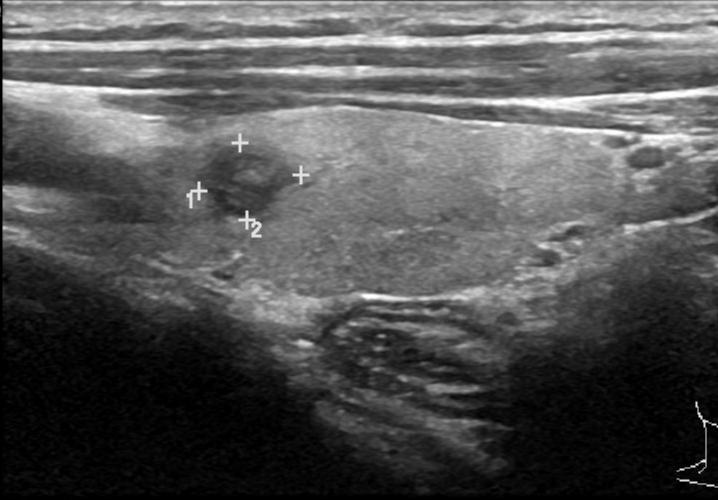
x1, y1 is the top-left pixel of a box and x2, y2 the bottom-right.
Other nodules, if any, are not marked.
Still image from a thyroid ultrasound examination.
Findings: A thyroid nodule occupies (x1=203 y1=137 x2=299 y2=220).
Pathology: Benign nodule.